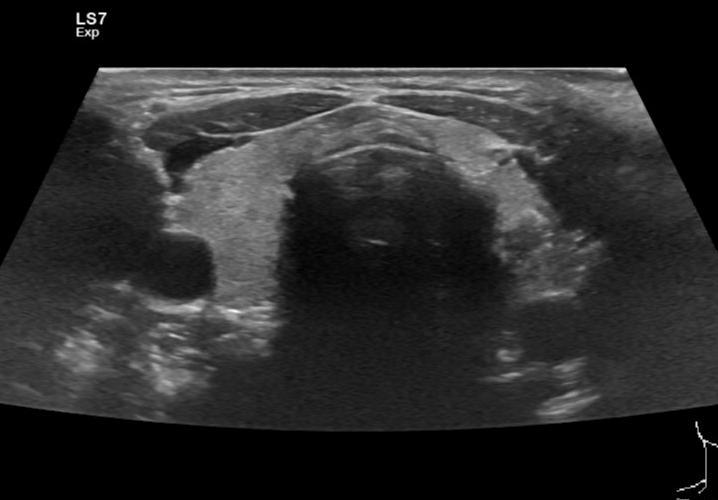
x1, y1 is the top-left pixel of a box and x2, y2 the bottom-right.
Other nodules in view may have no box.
This is a B-mode ultrasound image of the thyroid gland.
Malignant nodule (biopsy-confirmed): (x1=492 y1=200 x2=561 y2=268). Its width is about a tenth of the image's.